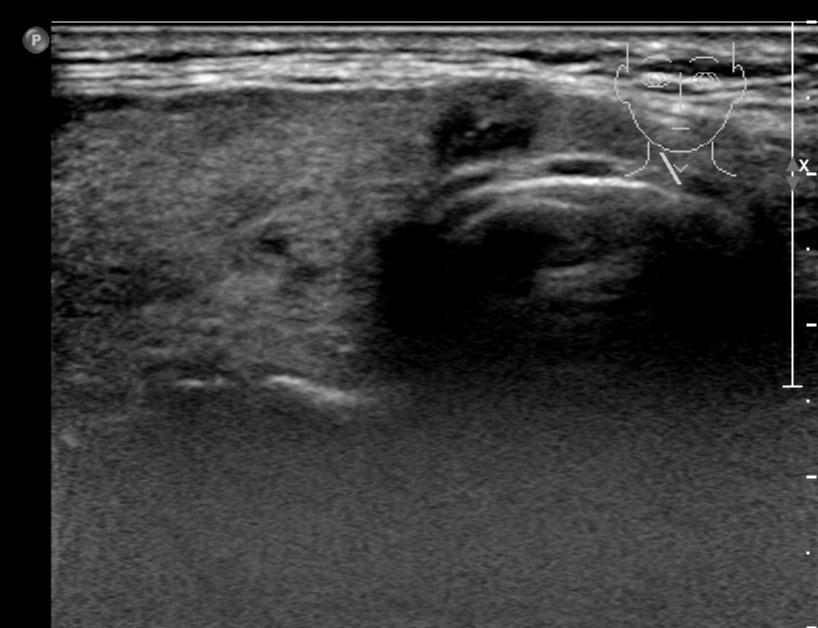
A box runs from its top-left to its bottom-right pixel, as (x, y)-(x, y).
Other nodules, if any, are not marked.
This is a B-mode ultrasound image of the thyroid gland.
Biopsy-proven malignant nodule at (414, 72)-(553, 186).